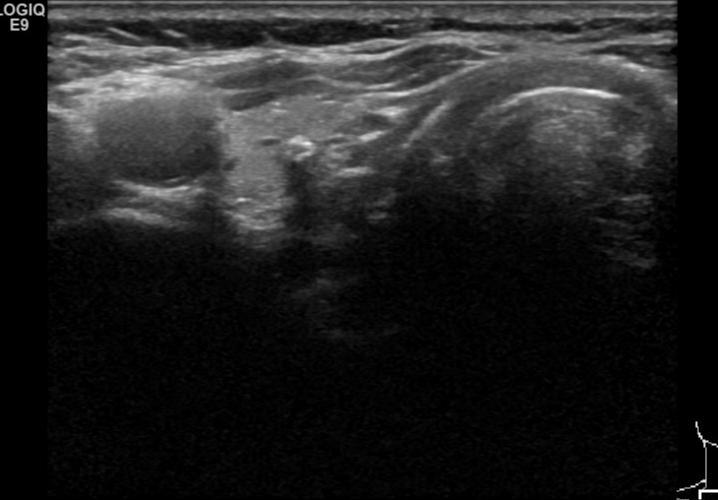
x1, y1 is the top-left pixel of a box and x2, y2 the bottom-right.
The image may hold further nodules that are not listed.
Neck ultrasound showing the thyroid, grey scale.
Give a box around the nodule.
(x1=274 y1=134 x2=325 y2=166)
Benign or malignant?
Biopsy showed a benign nodule.